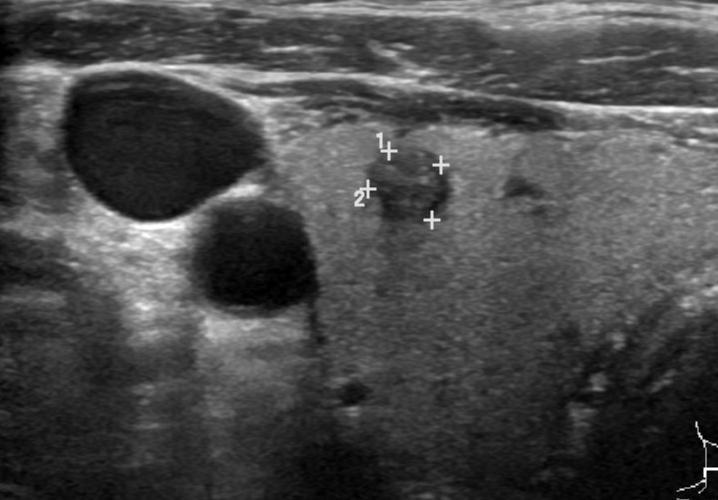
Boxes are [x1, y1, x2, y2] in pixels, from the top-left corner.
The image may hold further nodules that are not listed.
Neck ultrasound showing the thyroid, grey scale.
Ultrasound: A thyroid nodule occupies [369, 147, 446, 221].
Biopsy: Benign.